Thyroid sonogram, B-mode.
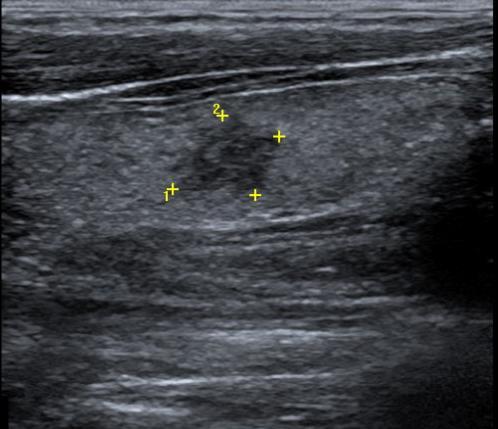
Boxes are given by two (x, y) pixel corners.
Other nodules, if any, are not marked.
Biopsy result: malignant
Nodule: (180, 114)-(274, 190)